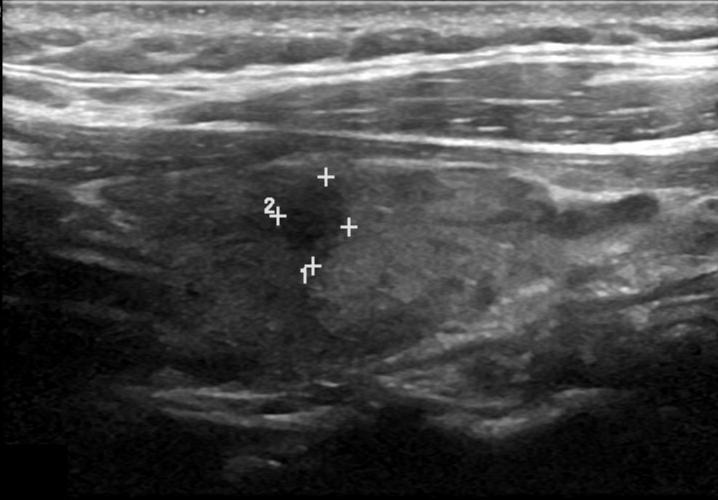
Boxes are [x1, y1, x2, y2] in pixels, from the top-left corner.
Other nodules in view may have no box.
Still image from a thyroid ultrasound examination.
There is a thyroid nodule at [281, 176, 341, 263]. Biopsy confirmed a malignant nodule.